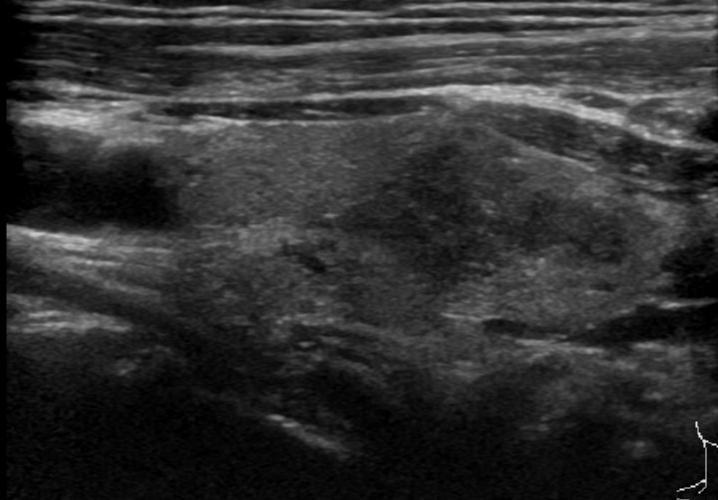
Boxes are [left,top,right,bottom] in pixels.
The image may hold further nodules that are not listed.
Still image from a thyroid ultrasound examination.
Malignant nodule (biopsy-confirmed): [329,121,658,315].